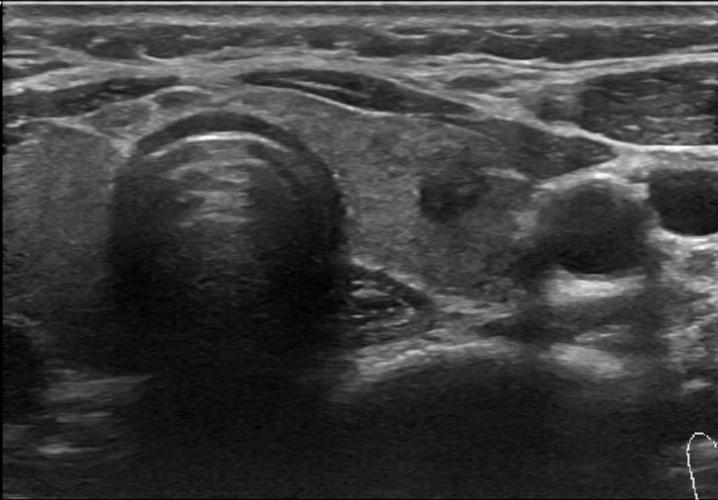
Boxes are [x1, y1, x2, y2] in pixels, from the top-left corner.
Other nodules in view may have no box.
Ultrasound of the thyroid gland, two-dimensional grey-scale view.
A malignant thyroid nodule, confirmed by biopsy, at [408, 138, 502, 238].